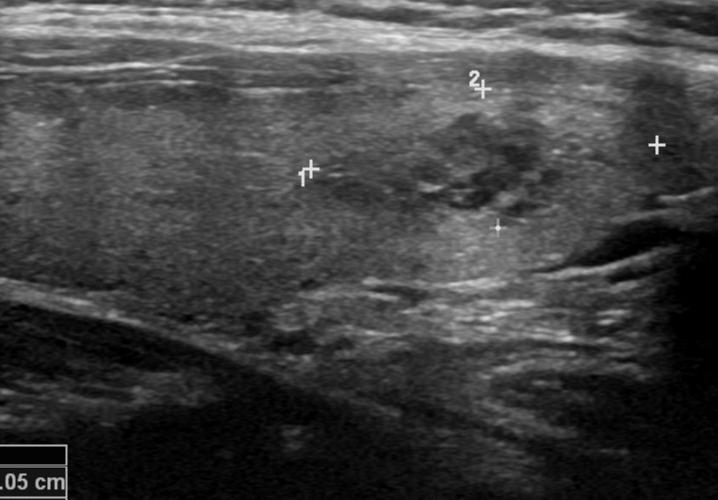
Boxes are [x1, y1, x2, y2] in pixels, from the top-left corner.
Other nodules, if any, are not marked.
Still image from a thyroid ultrasound examination.
{"nodules": [{"box": [311, 105, 650, 216]}], "biopsy": "malignant"}